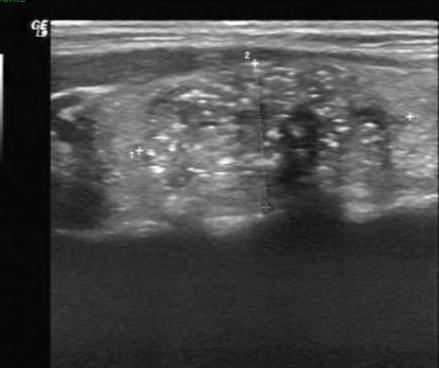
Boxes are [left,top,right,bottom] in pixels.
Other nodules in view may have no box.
Grey-scale thyroid ultrasound image.
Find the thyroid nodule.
At [140,64,408,210].
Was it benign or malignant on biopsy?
It was malignant on biopsy.